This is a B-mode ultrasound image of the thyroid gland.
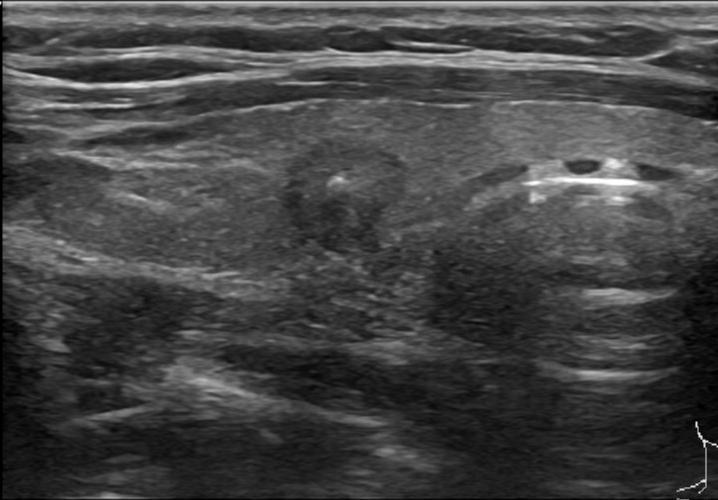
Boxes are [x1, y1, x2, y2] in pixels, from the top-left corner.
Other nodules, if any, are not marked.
{"nodules": [{"box": [278, 130, 411, 266]}], "biopsy": "malignant"}